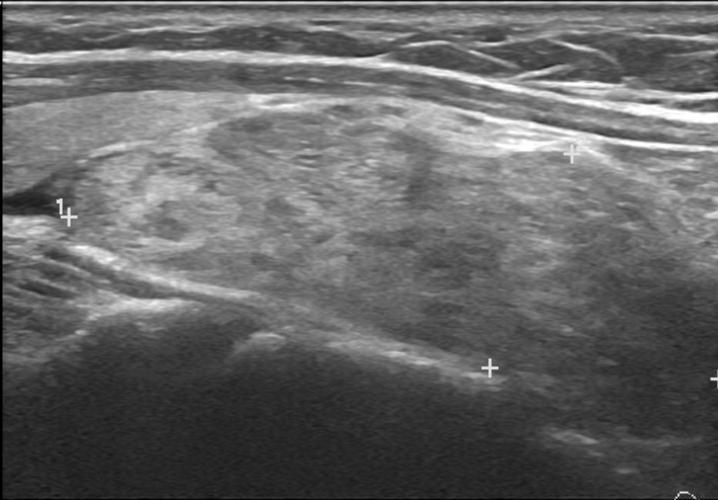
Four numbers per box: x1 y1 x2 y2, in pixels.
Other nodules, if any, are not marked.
Neck ultrasound showing the thyroid, grey scale.
nodule box: (63 93 716 406)
biopsy: benign